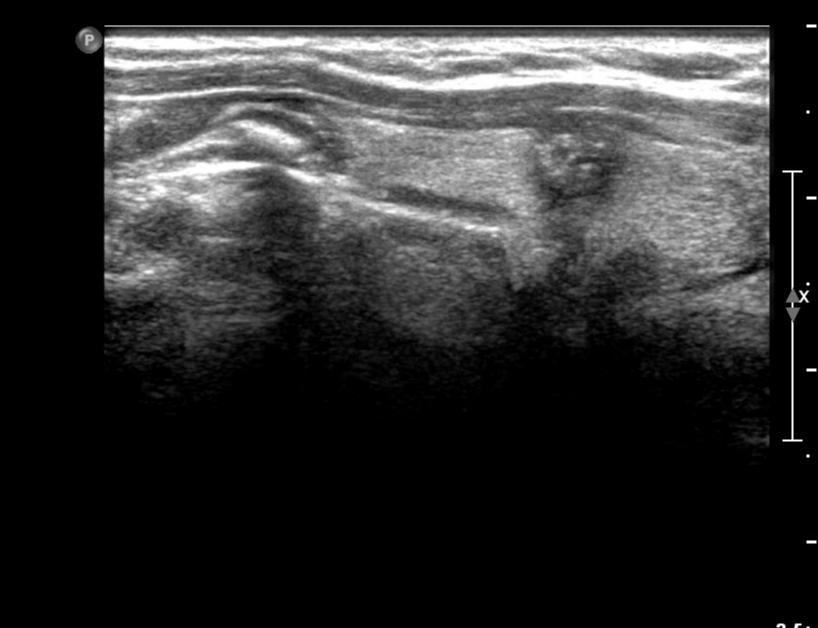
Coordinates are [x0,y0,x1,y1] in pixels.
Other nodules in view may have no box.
Thyroid sonogram, B-mode.
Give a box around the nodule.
[519,123,622,211]
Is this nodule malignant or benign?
Malignant on biopsy.